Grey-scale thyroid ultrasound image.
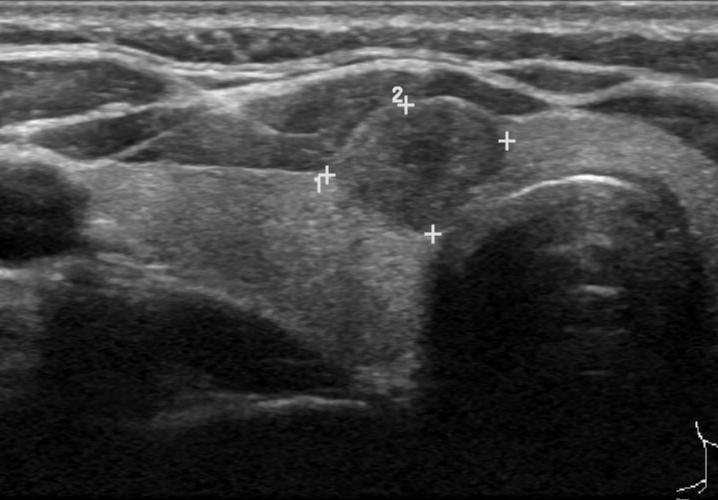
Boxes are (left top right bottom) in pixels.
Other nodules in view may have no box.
At (338 95 508 236) there is a thyroid nodule that proved malignant on biopsy. It spans about a quarter of the image width.